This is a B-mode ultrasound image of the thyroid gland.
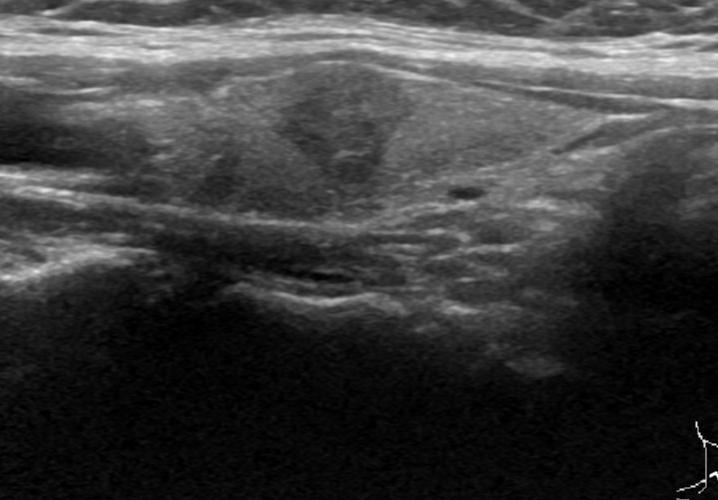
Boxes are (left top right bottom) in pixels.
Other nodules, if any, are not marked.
Biopsy-proven malignant nodule at (273 51 416 195).